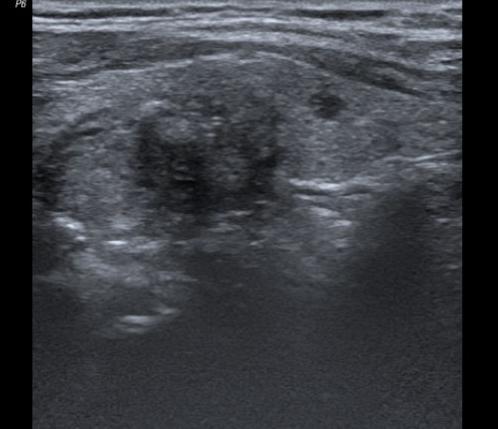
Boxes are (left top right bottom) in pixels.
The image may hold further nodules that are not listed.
B-mode thyroid ultrasound.
At (125 61 302 220) there is a thyroid nodule that proved malignant on biopsy.